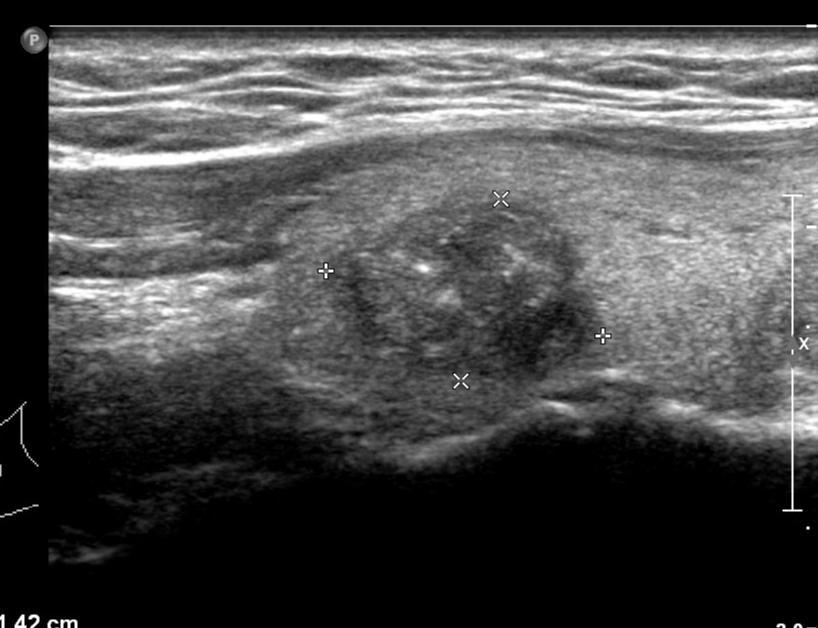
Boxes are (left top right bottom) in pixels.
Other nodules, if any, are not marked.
Still image from a thyroid ultrasound examination.
Findings: There is a thyroid nodule at (347 198 595 383).
Pathology: Malignant nodule.